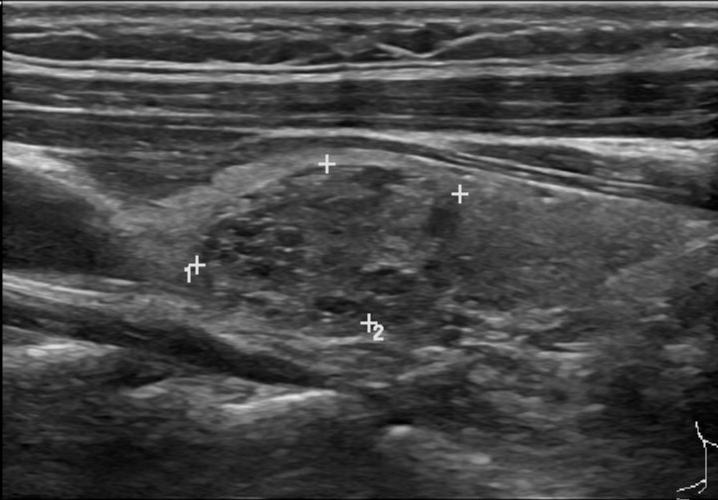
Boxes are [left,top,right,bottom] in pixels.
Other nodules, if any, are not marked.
Neck ultrasound showing the thyroid, grey scale.
Findings: A thyroid nodule is seen at [198,161,458,320].
Pathology: Benign.